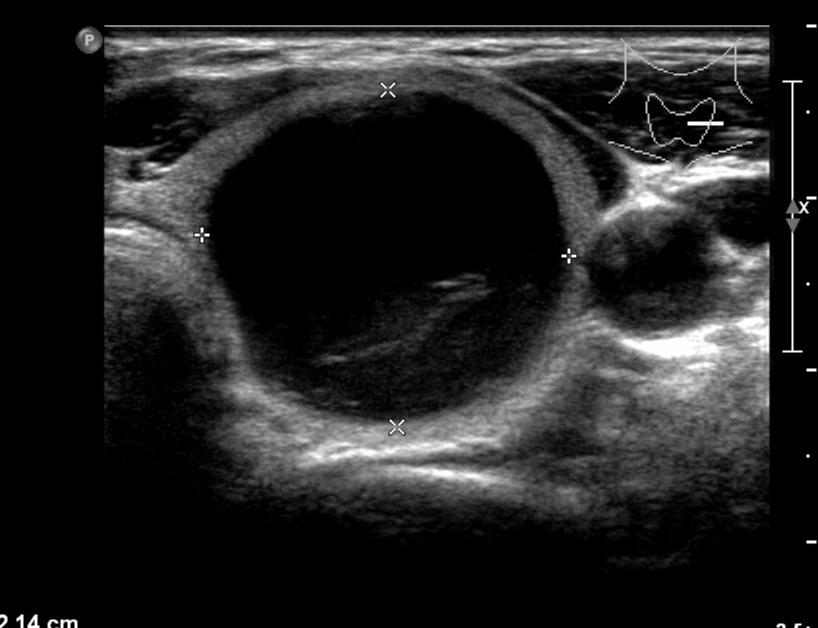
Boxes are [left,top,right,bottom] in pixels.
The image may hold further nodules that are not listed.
B-mode ultrasound of the thyroid.
Biopsy-proven benign nodule at [196,88,571,428].